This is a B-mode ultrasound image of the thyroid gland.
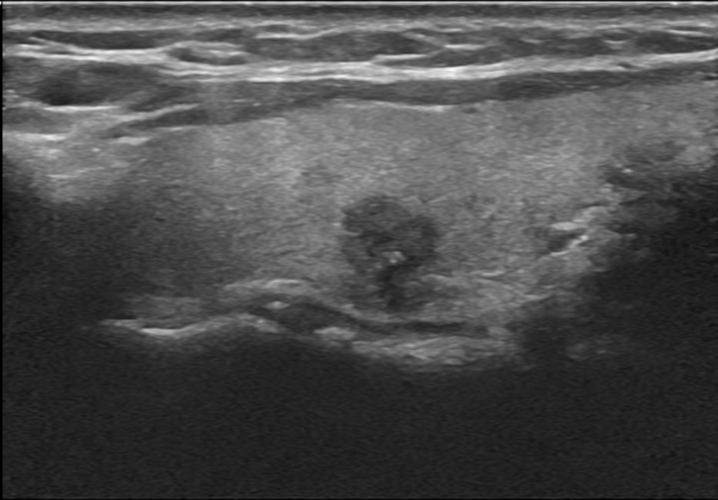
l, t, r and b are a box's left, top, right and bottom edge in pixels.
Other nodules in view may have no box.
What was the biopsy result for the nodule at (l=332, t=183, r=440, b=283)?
Malignant on biopsy.